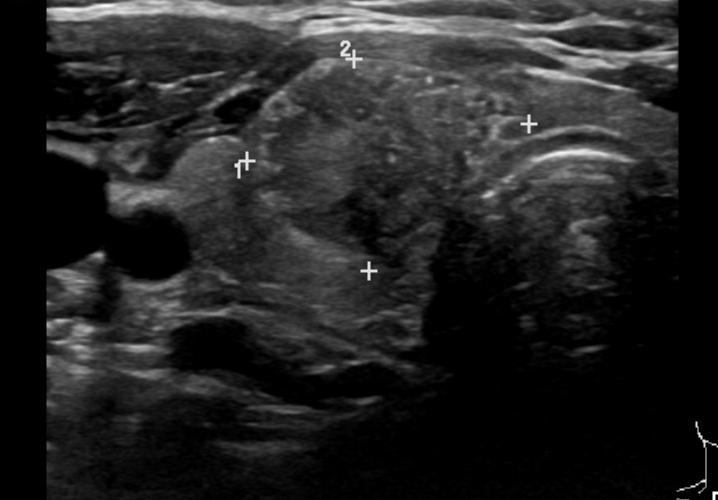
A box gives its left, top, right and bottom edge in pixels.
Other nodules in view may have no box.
B-mode ultrasound of the thyroid.
{"nodules": [{"box": [260, 59, 523, 255]}], "biopsy": "malignant"}